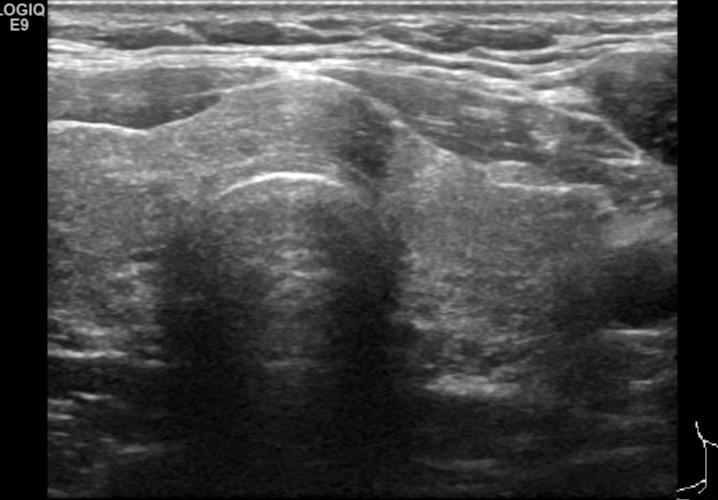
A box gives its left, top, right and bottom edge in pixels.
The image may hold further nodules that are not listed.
B-mode ultrasound of the thyroid.
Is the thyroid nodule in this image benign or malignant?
Biopsy showed a malignant nodule.
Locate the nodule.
At [328, 82, 403, 187].